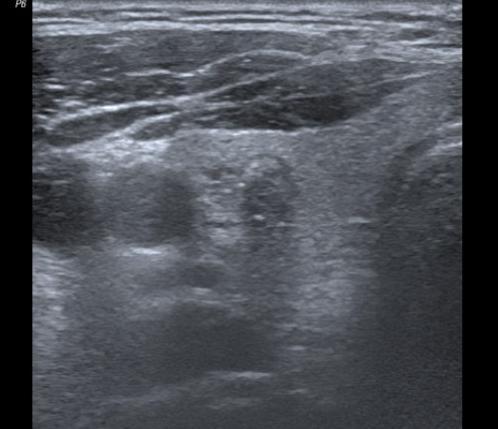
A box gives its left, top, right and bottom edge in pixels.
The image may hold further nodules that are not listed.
This is a B-mode ultrasound image of the thyroid gland.
{"nodules": [{"box": [230, 147, 310, 251]}], "biopsy": "malignant"}